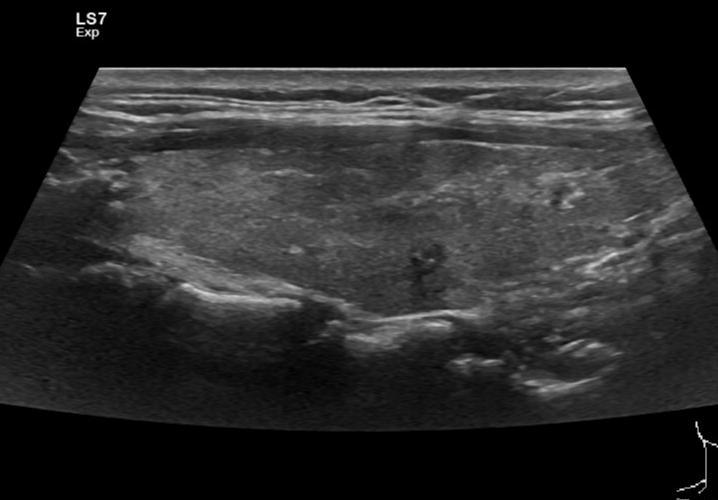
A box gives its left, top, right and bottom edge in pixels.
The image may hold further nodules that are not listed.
Neck ultrasound showing the thyroid, grey scale.
Biopsy-proven benign nodule at [396, 232, 451, 285]. It spans less than a tenth of the image width.